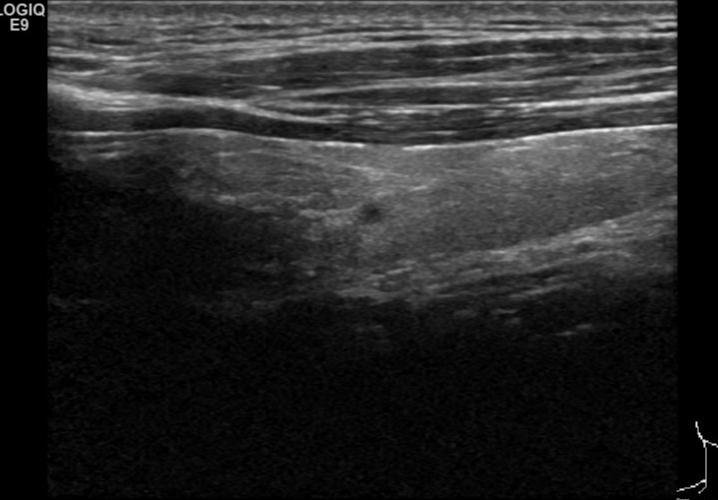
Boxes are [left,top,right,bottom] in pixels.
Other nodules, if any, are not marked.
B-mode ultrasound of the thyroid.
A thyroid nodule occupies [347,196,389,232]. Biopsy showed it to be benign.